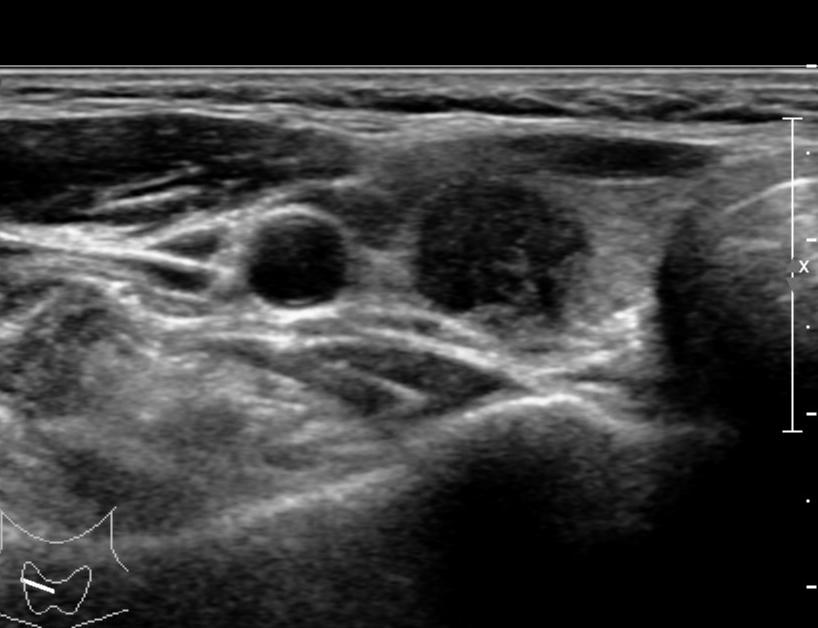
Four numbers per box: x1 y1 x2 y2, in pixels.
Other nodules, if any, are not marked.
B-mode thyroid ultrasound.
Findings: The nodule is at (408 173 590 336).
Pathology: Malignant.